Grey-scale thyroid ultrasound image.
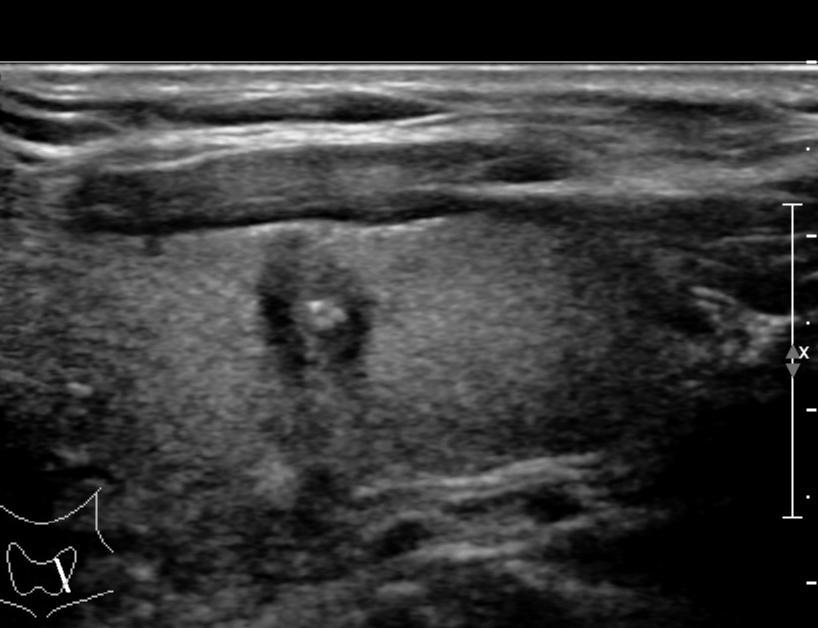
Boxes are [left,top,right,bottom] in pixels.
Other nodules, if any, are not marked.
Nodule: [246,230,375,385]
Biopsy result: malignant